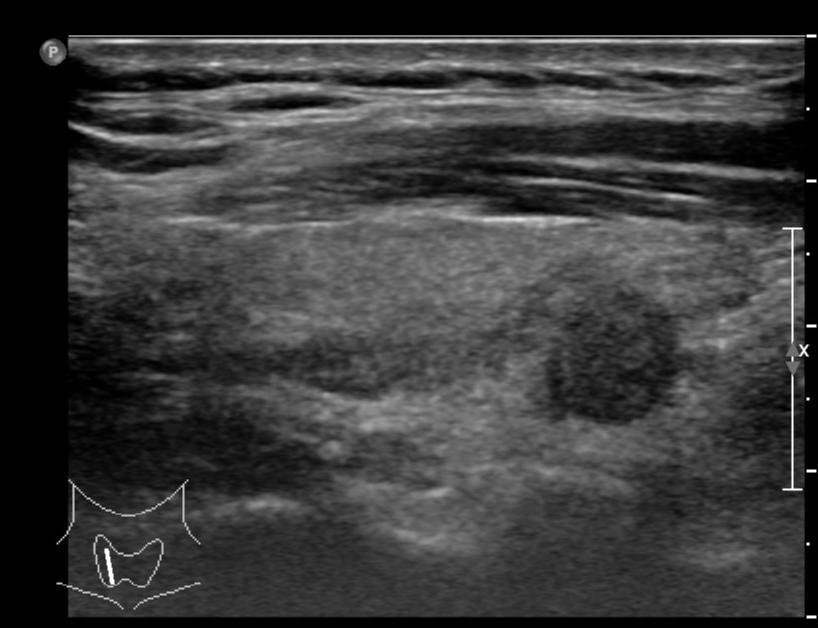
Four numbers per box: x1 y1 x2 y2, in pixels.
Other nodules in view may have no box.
B-mode thyroid ultrasound.
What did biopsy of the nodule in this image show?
Biopsy showed a malignant nodule.
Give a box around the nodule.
At (534 255 696 441).